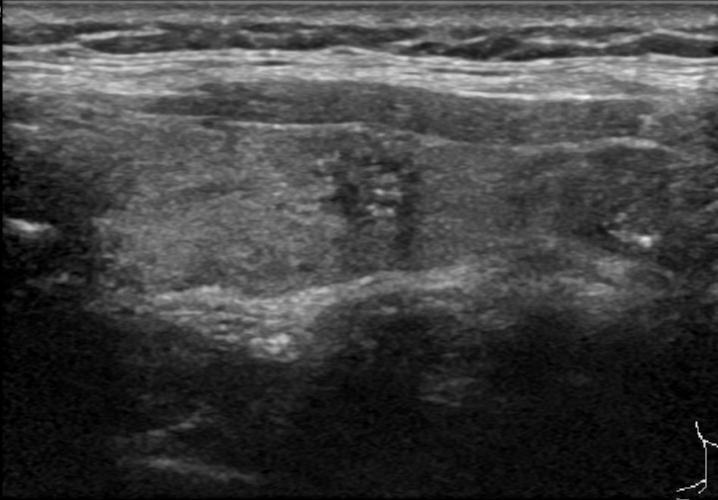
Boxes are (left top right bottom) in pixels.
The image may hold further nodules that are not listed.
Thyroid sonogram, B-mode.
A thyroid nodule occupies (303 130 432 246). Malignant on biopsy.